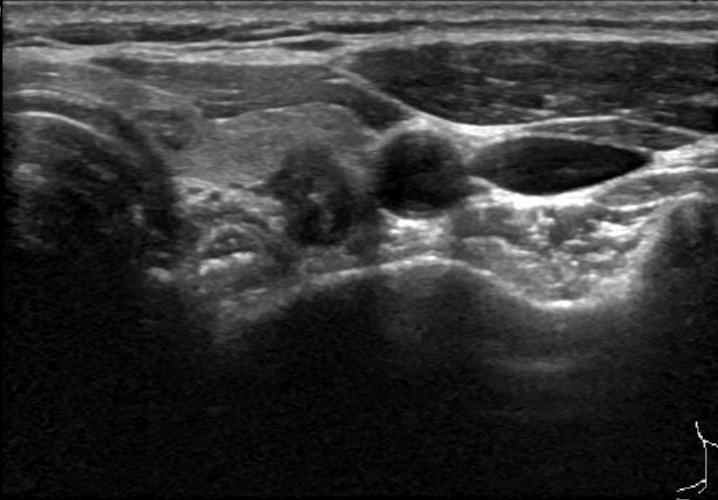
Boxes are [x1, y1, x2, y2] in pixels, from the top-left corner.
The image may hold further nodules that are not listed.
B-mode thyroid ultrasound.
{"nodules": [{"box": [254, 129, 372, 263]}], "biopsy": "malignant"}